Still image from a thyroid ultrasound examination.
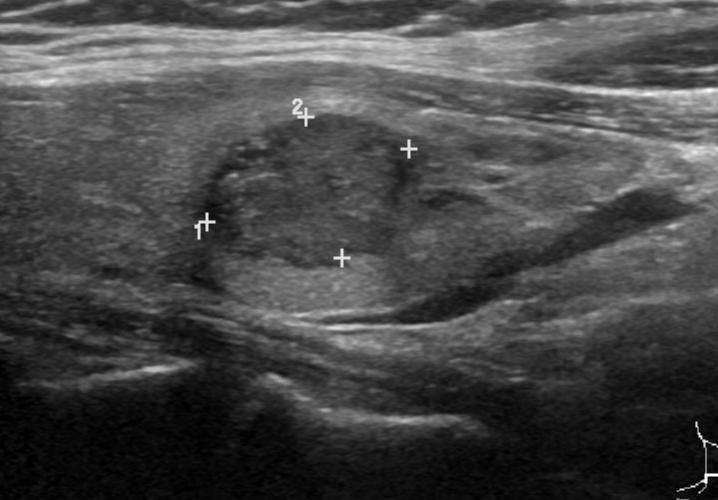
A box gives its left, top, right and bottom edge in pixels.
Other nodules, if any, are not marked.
Nodule: [197, 112, 424, 275]
Biopsy result: malignant